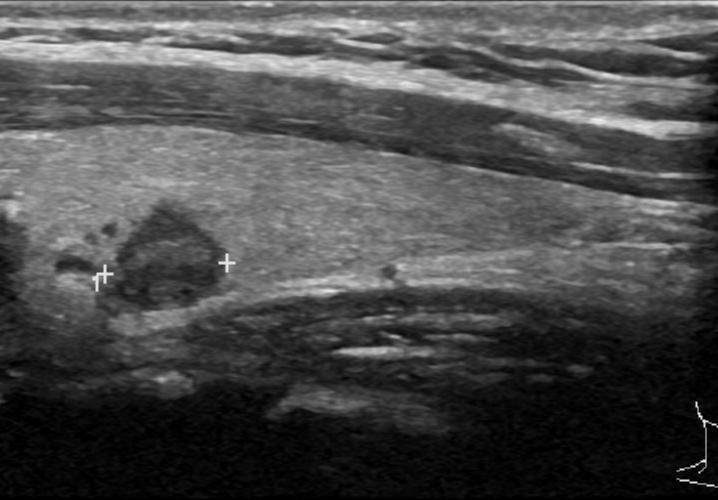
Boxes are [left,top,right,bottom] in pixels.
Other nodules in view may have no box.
Still image from a thyroid ultrasound examination.
FINDINGS
Thyroid nodule at [103,196,227,307]. Its width is about a sixth of the image's.
BIOPSY
Malignant.